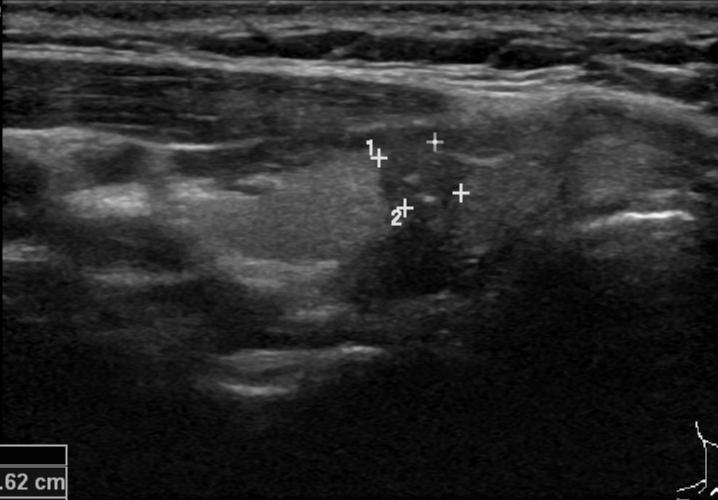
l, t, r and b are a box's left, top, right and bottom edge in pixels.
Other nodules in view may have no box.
Neck ultrasound showing the thyroid, grey scale.
FINDINGS
A nodule lies at (l=381, t=140, r=461, b=211).
BIOPSY
Malignant nodule.